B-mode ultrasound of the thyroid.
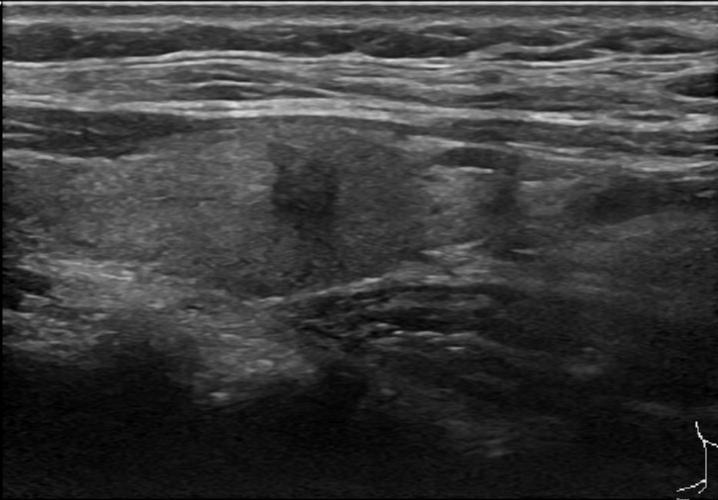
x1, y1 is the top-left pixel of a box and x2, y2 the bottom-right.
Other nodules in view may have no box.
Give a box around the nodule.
(x1=260 y1=134 x2=348 y2=248)
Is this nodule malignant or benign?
It was malignant on biopsy.